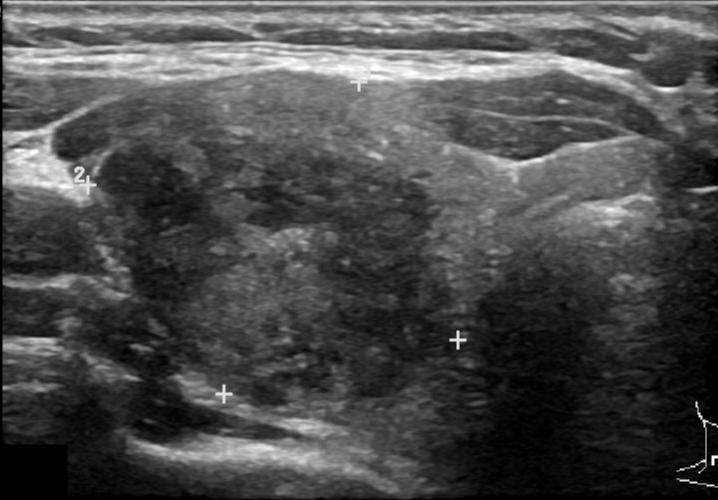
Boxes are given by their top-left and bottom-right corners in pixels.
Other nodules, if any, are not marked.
Still image from a thyroid ultrasound examination.
There is a thyroid nodule at (74,68) to (472,423). Malignant on biopsy.